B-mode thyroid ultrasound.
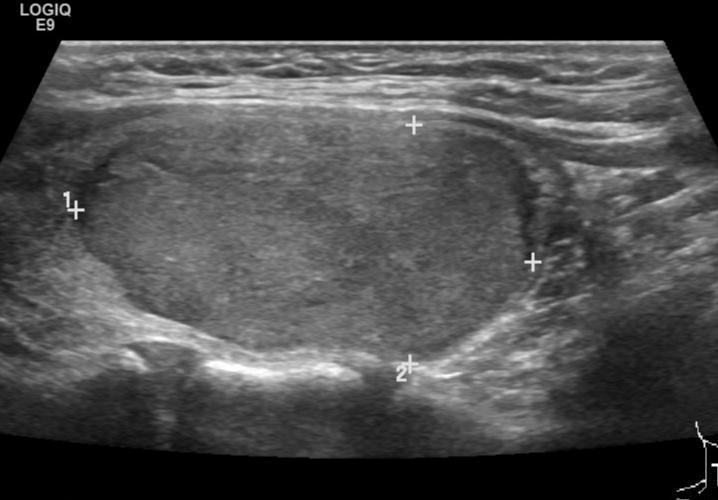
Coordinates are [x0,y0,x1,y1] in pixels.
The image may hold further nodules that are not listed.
A benign thyroid nodule, confirmed by biopsy, at [79,105,542,360].